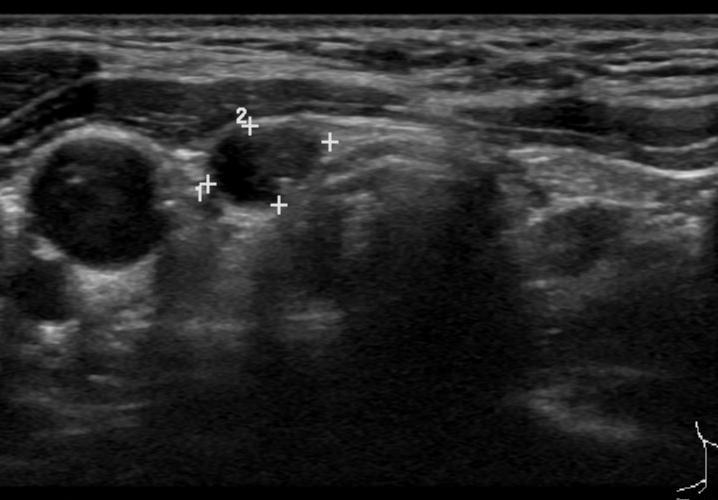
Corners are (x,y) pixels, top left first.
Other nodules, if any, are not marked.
Thyroid sonogram, B-mode.
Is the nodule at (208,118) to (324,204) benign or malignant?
It was benign on biopsy.